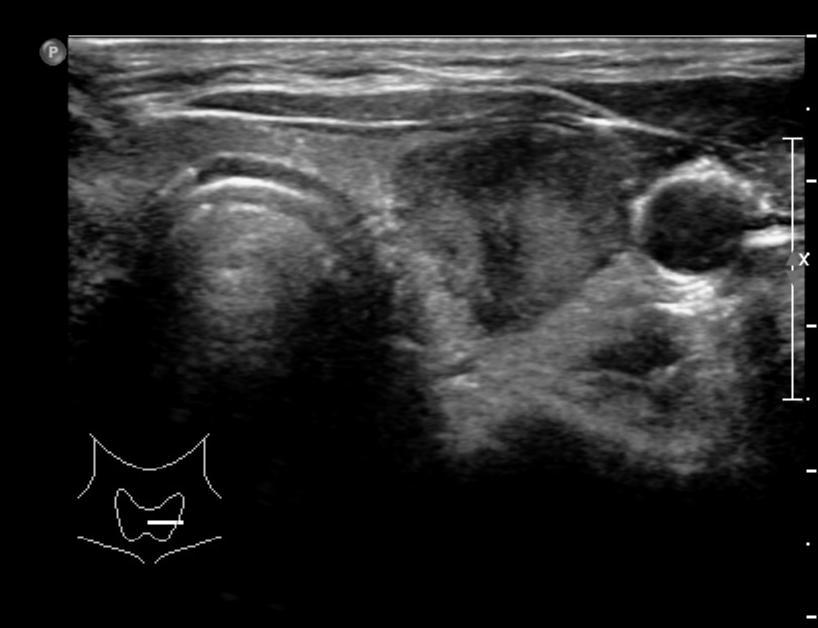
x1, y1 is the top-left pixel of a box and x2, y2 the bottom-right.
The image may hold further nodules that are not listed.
Grey-scale thyroid ultrasound image.
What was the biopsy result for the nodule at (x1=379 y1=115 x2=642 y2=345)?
Malignant on biopsy.